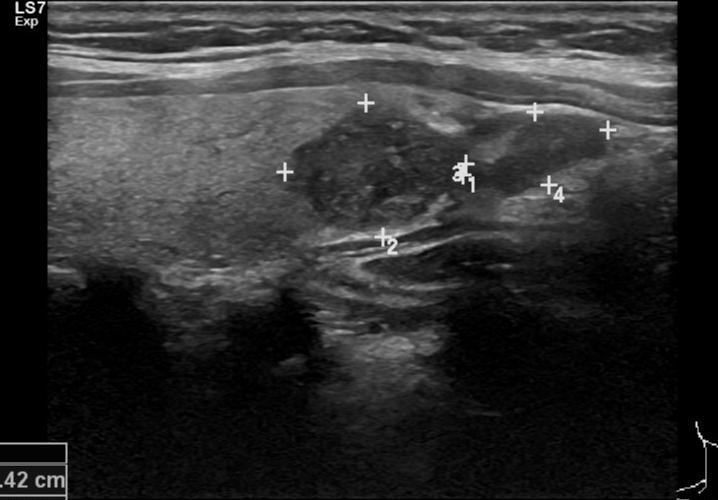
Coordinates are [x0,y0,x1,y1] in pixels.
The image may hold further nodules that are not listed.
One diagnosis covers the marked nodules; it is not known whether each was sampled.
Neck ultrasound showing the thyroid, grey scale.
FINDINGS
Two nodules, left to right, at [284,110,460,234]; [444,118,615,197].
DIAGNOSIS
Malignant, recorded for the image as a whole.